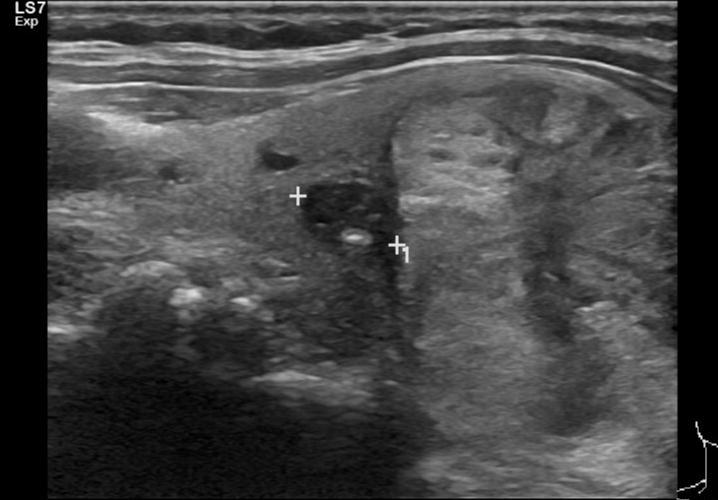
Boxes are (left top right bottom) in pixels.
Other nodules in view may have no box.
Still image from a thyroid ultrasound examination.
Thyroid nodule at (308 173 395 264). The biopsy-confirmed diagnosis is benign.